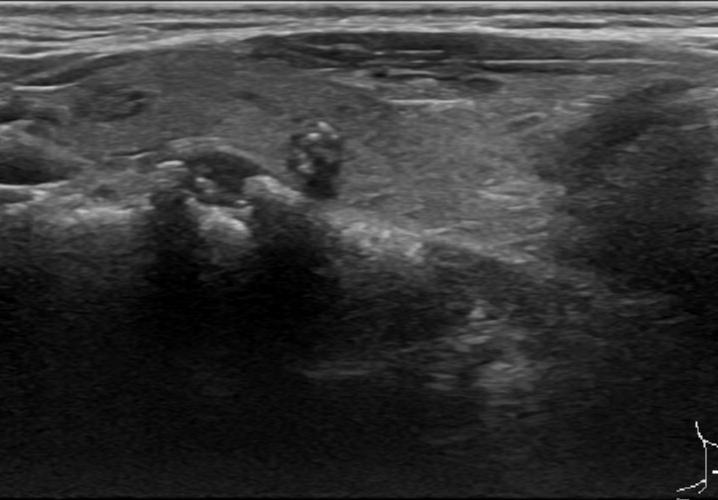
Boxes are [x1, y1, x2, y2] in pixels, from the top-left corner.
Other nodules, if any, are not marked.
B-mode thyroid ultrasound.
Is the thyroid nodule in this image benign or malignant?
Malignant on biopsy.
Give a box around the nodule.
[281, 108, 353, 200]